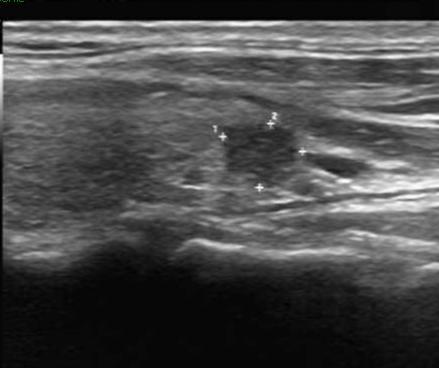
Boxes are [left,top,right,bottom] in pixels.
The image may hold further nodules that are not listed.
Still image from a thyroid ultrasound examination.
Findings: A thyroid nodule is seen at [222,113,298,182]. Its width is about a sixth of the image's.
Pathology: Malignant.